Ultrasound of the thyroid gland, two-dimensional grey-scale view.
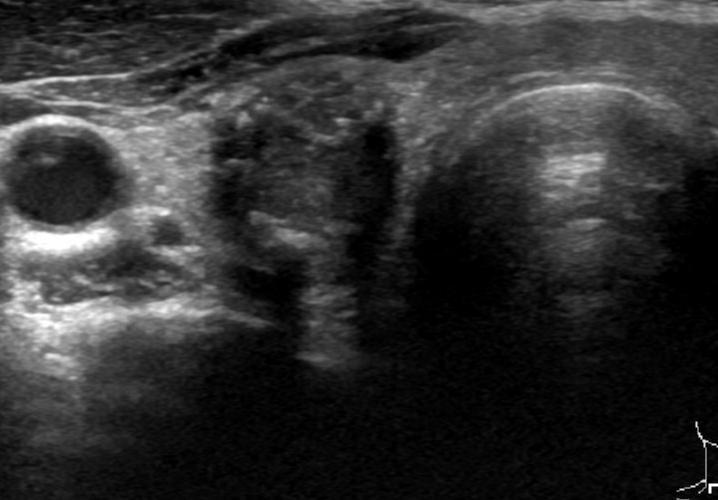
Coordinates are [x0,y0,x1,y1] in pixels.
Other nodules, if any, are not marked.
FINDINGS
Thyroid nodule at [199,70,414,288]. Its width is about a third of the image's.
BIOPSY
Malignant.